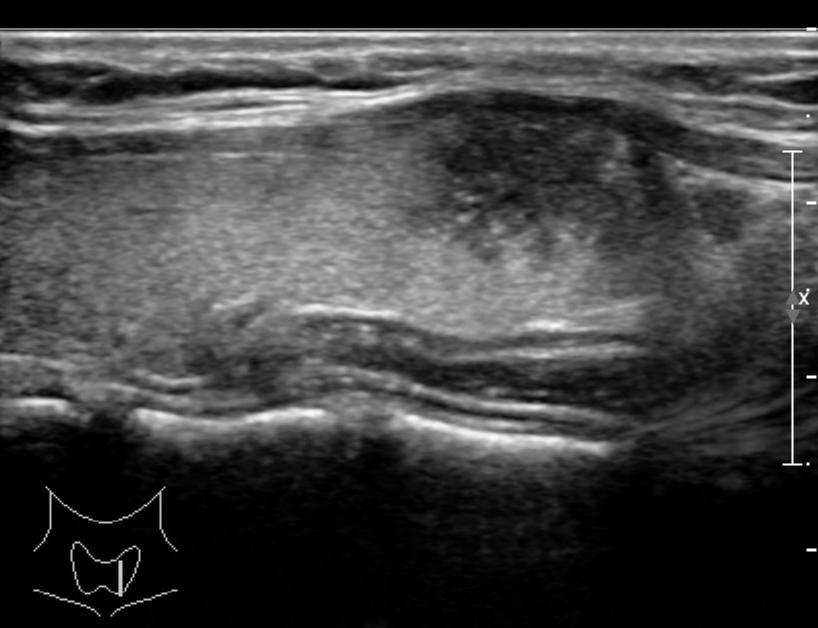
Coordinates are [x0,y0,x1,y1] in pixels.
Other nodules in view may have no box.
Ultrasound of the thyroid gland, two-dimensional grey-scale view.
{"nodules": [{"box": [411,106,641,267]}], "biopsy": "malignant"}